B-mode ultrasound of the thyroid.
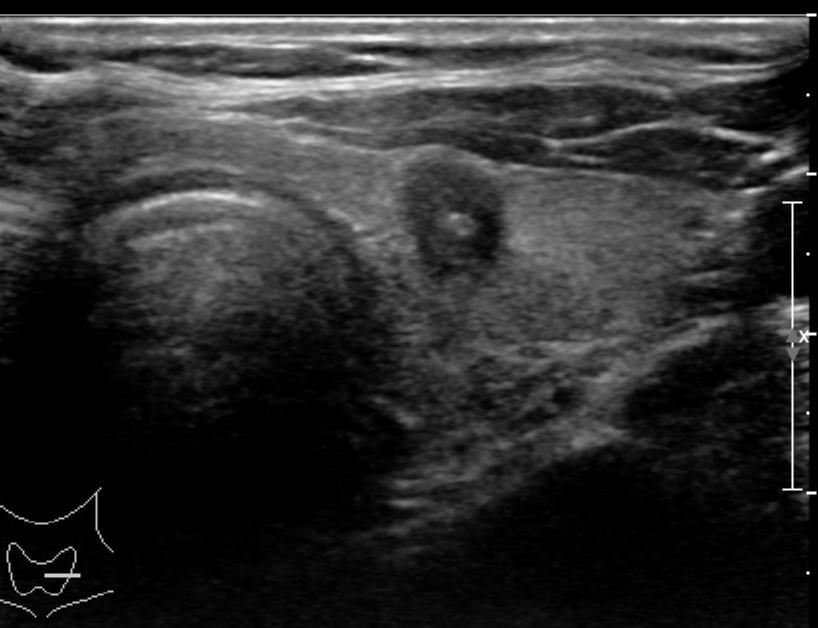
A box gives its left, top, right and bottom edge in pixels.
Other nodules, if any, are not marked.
nodule box: [400, 144, 511, 280]
biopsy: malignant